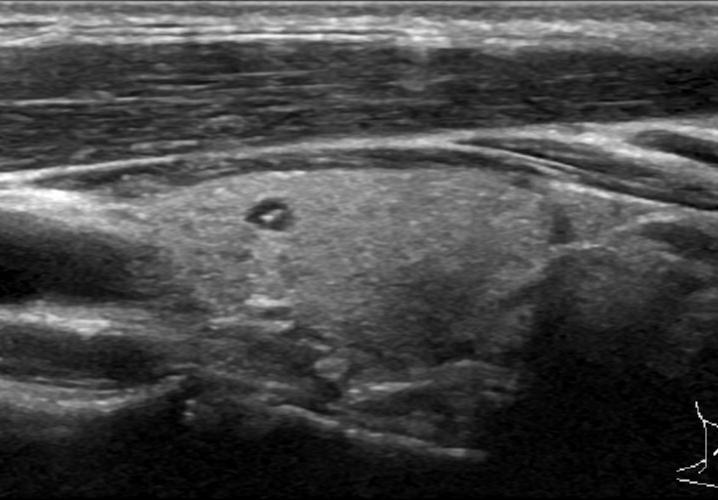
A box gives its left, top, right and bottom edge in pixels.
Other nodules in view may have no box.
Thyroid sonogram, B-mode.
{"nodules": [{"box": [241, 190, 295, 233]}], "biopsy": "benign"}